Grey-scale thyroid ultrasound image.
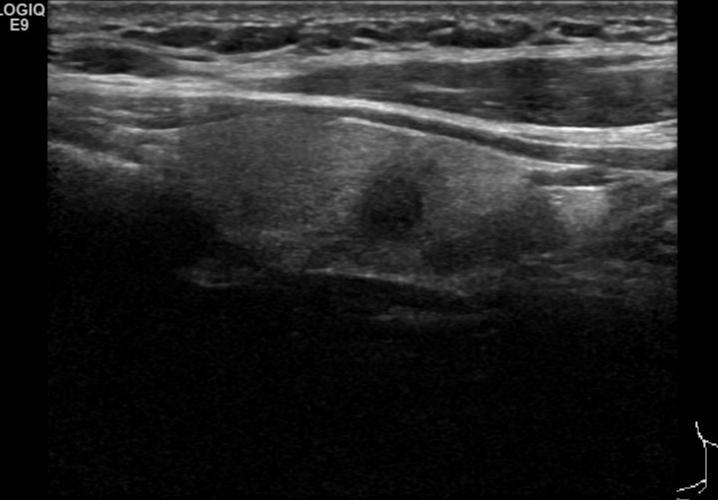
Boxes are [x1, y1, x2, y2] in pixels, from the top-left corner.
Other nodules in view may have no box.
nodule box: [338, 146, 446, 251]
biopsy: malignant